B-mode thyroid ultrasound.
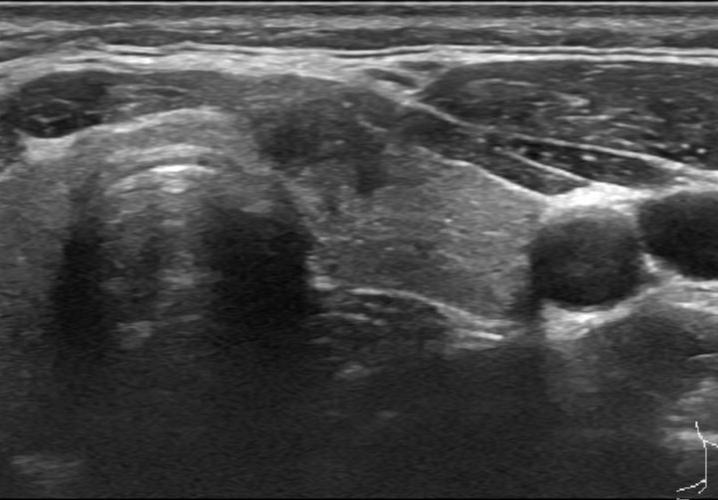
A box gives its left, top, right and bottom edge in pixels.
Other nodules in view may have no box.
Thyroid nodule at [235, 83, 398, 204]. Its width is about a quarter of the image's. The biopsy-confirmed diagnosis is malignant.